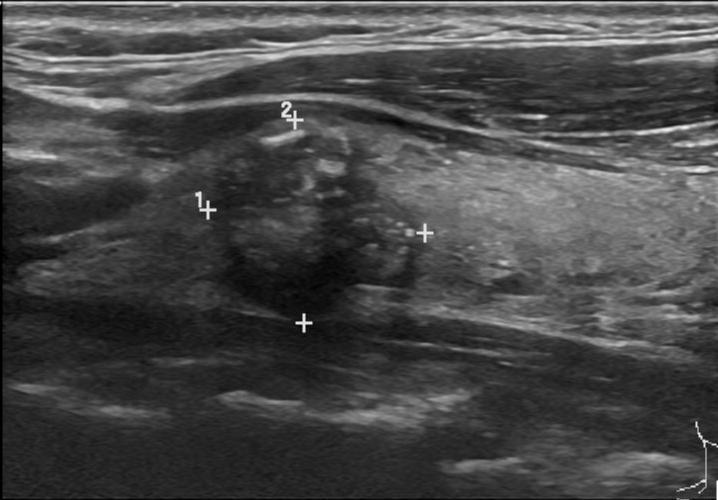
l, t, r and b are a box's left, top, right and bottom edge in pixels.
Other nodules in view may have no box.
Still image from a thyroid ultrasound examination.
Ultrasound: A thyroid nodule is seen at (l=216, t=127, r=414, b=300).
Biopsy: Malignant.